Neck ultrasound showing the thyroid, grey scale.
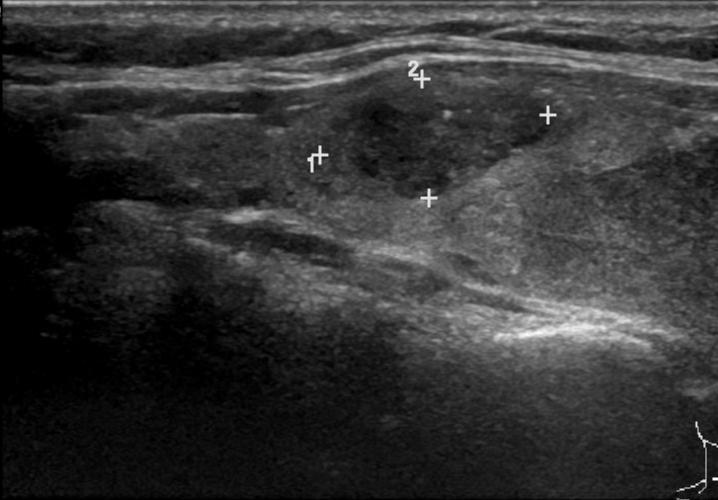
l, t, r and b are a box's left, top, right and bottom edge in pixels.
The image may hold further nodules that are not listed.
A thyroid nodule occupies (l=331, t=80, r=552, b=195). Biopsy result: benign.